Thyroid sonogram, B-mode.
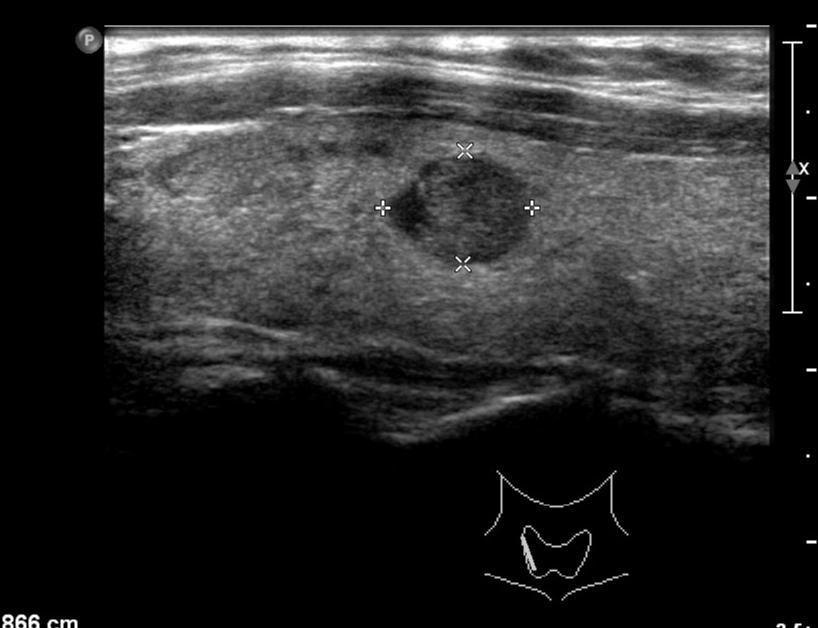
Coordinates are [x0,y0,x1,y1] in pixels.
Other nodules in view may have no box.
{"nodules": [{"box": [385,144,537,267]}], "biopsy": "malignant"}